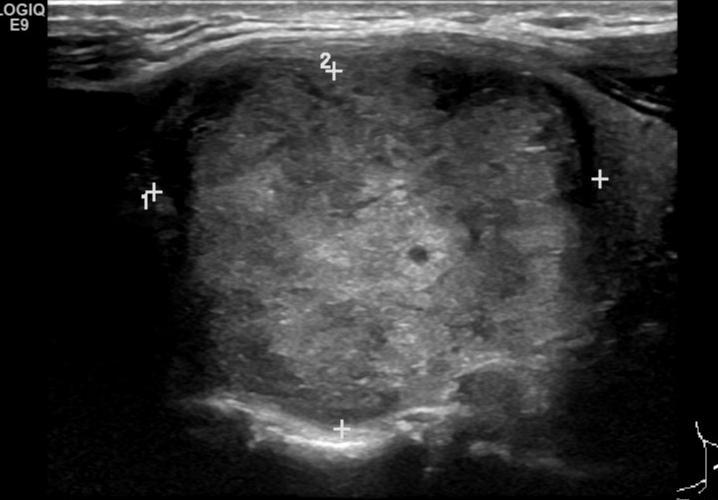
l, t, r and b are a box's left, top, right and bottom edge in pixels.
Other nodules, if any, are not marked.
B-mode ultrasound of the thyroid.
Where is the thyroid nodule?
The nodule is at (l=152, t=49, r=605, b=457).
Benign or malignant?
Malignant.